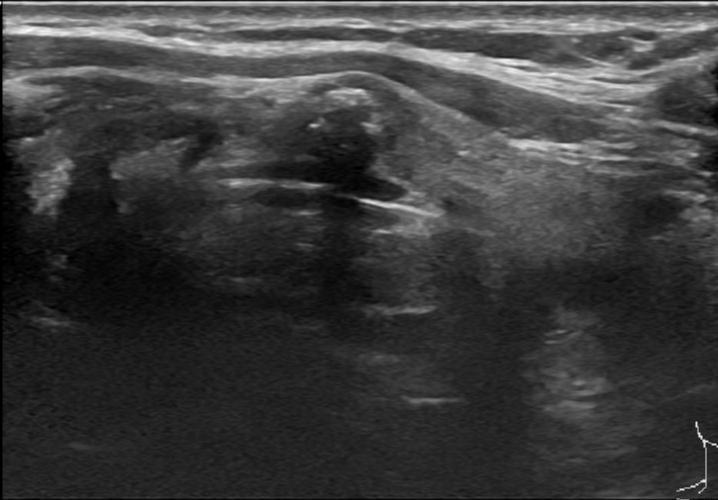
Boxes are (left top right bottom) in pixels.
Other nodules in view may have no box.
B-mode ultrasound of the thyroid.
Ultrasound: A nodule lies at (265 74 425 174). It spans about a fifth of the image width.
Biopsy: Malignant nodule.